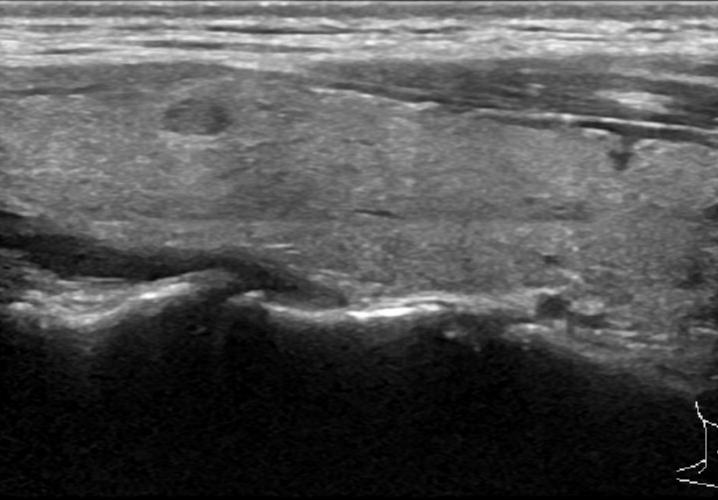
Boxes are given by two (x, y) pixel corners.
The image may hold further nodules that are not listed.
Grey-scale thyroid ultrasound image.
Nodule: (151, 90)-(237, 147)
Biopsy result: benign